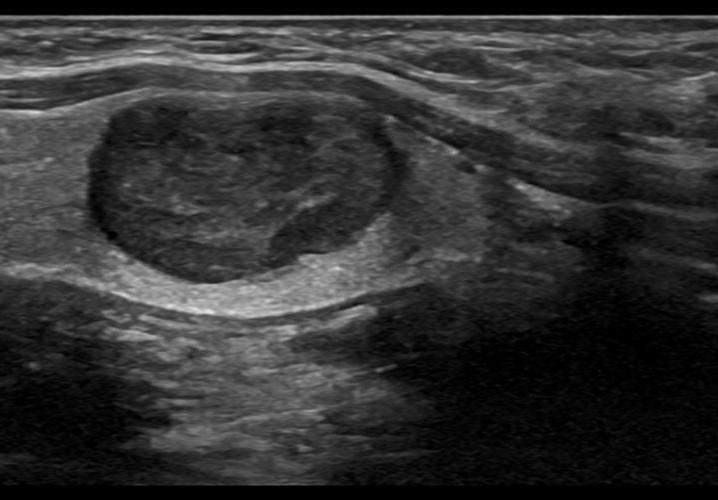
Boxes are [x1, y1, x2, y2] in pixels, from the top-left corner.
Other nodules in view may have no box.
Still image from a thyroid ultrasound examination.
A nodule lies at [80, 87, 428, 290]. Biopsy showed it to be malignant.